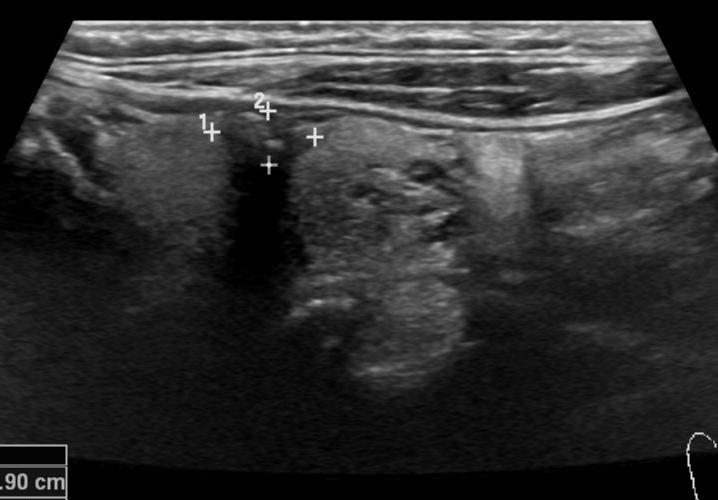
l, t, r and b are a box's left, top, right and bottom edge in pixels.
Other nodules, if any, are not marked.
B-mode ultrasound of the thyroid.
A thyroid nodule occupies (l=216, t=113, r=308, b=162). It was malignant on biopsy.